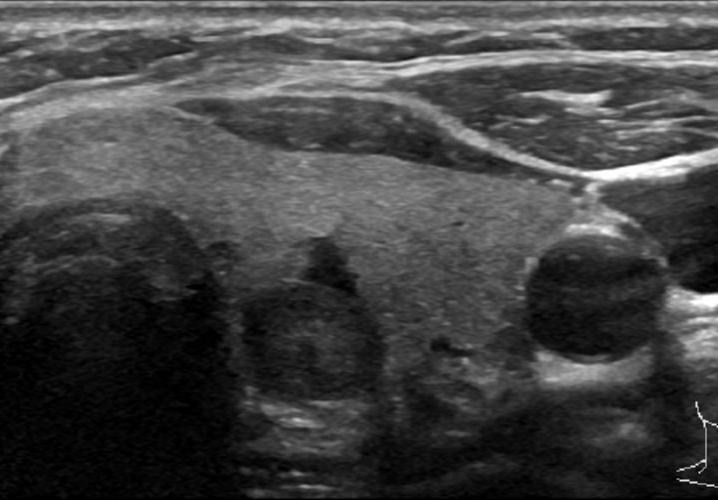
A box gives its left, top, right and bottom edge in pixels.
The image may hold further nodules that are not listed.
B-mode ultrasound of the thyroid.
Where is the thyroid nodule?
The nodule is at [236, 268, 393, 418].
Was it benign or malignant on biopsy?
Malignant on biopsy.